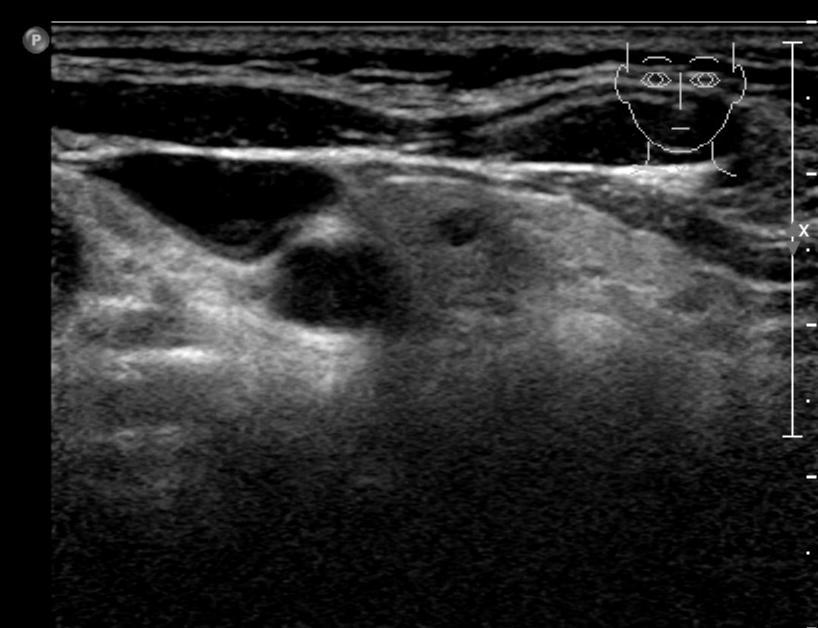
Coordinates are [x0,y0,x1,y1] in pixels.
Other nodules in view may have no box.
B-mode thyroid ultrasound.
Thyroid nodule at [423,196,500,256]. Biopsy result: benign.